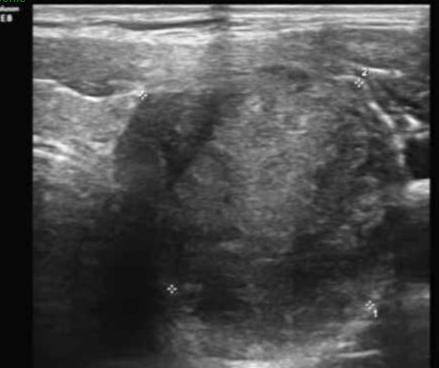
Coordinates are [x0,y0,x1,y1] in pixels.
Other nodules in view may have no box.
Thyroid sonogram, B-mode.
{"nodules": [{"box": [113,77,391,326]}], "biopsy": "malignant"}